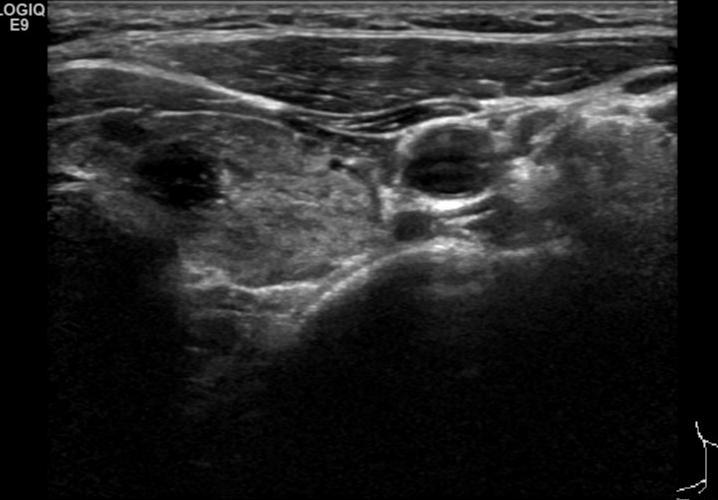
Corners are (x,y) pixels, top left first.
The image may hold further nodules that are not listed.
Neck ultrasound showing the thyroid, grey scale.
There is a thyroid nodule at (119,121) to (236,222). The biopsy-confirmed diagnosis is malignant.